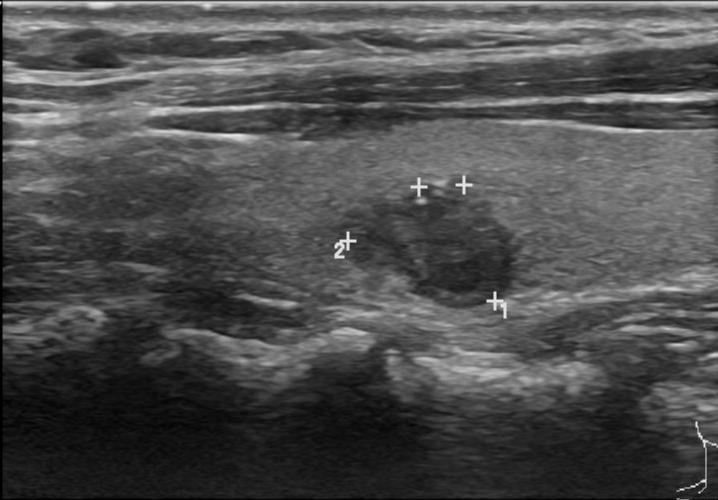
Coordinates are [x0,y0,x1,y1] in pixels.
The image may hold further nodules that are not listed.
This is a B-mode ultrasound image of the thyroid gland.
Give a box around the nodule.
[347,195,518,308]
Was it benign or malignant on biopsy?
It was malignant on biopsy.